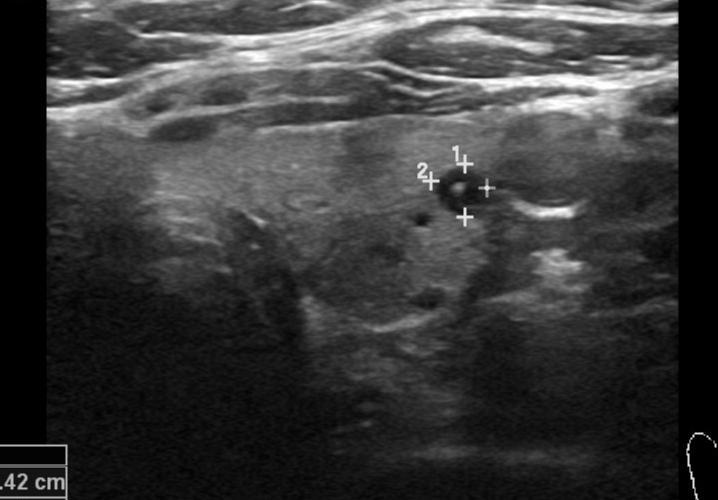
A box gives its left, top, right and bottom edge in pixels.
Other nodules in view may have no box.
Thyroid sonogram, B-mode.
A nodule lies at [435, 172, 480, 211]. Biopsy confirmed a benign nodule.